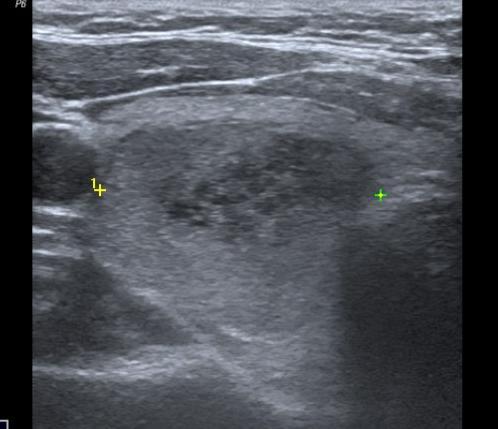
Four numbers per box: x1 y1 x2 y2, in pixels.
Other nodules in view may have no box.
B-mode ultrasound of the thyroid.
Findings: A thyroid nodule is seen at (106 118 376 352).
Pathology: Benign nodule.